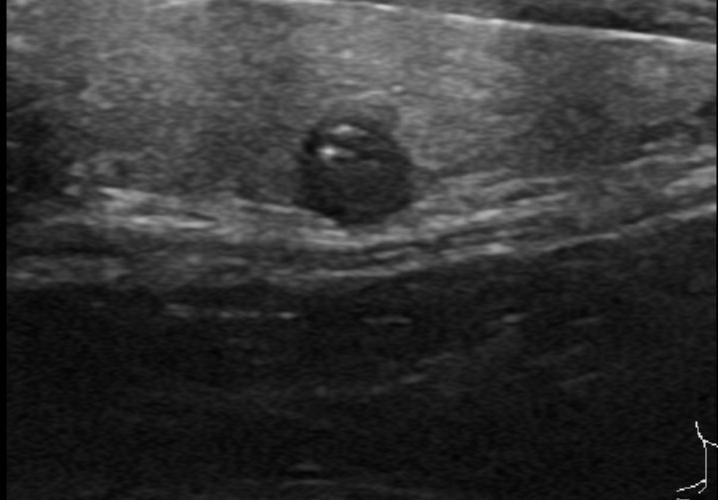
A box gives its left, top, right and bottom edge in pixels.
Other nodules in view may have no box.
Neck ultrasound showing the thyroid, grey scale.
{"nodules": [{"box": [291, 105, 426, 234]}], "biopsy": "malignant"}